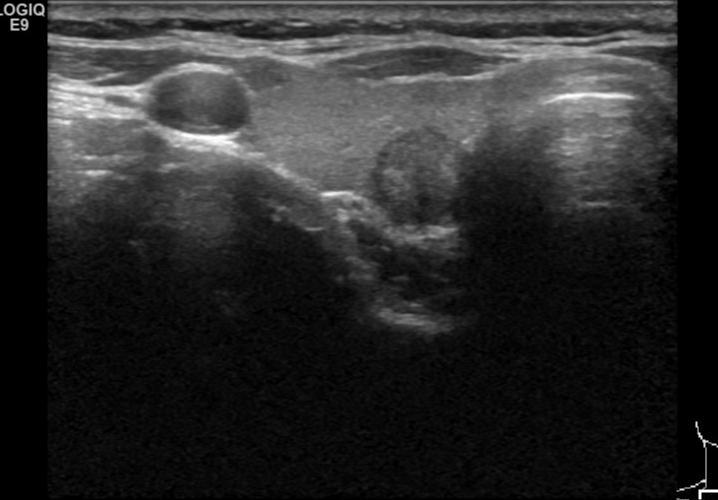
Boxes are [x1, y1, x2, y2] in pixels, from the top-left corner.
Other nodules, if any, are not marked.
Grey-scale thyroid ultrasound image.
Ultrasound: A thyroid nodule is seen at [367, 121, 461, 236]. It spans about an eighth of the image width.
Biopsy: Malignant.